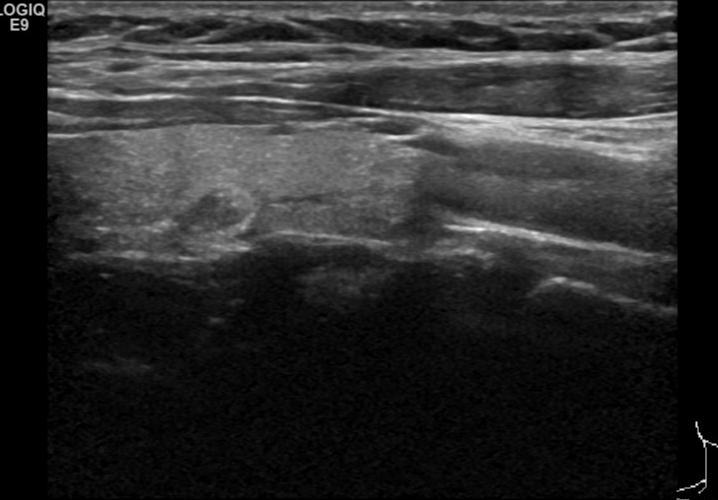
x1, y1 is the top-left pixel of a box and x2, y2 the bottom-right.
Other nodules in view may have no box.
This is a B-mode ultrasound image of the thyroid gland.
Malignant nodule (biopsy-confirmed): (x1=165 y1=177 x2=264 y2=244).